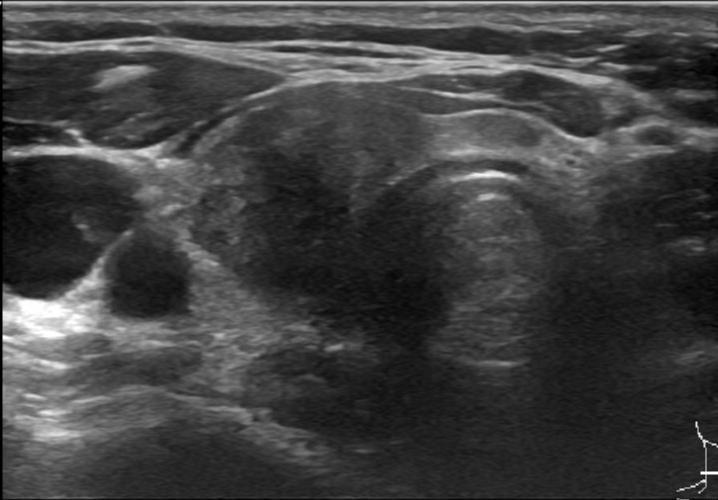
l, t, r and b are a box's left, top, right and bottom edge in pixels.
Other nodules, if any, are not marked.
This is a B-mode ultrasound image of the thyroid gland.
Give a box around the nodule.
(l=183, t=98, r=394, b=308)
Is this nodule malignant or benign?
Malignant.